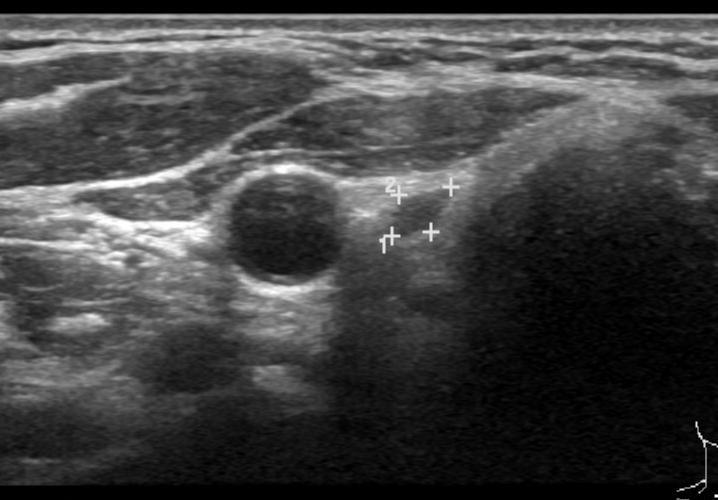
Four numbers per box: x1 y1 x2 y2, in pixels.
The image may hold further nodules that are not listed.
This is a B-mode ultrasound image of the thyroid gland.
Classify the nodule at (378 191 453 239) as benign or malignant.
Benign.